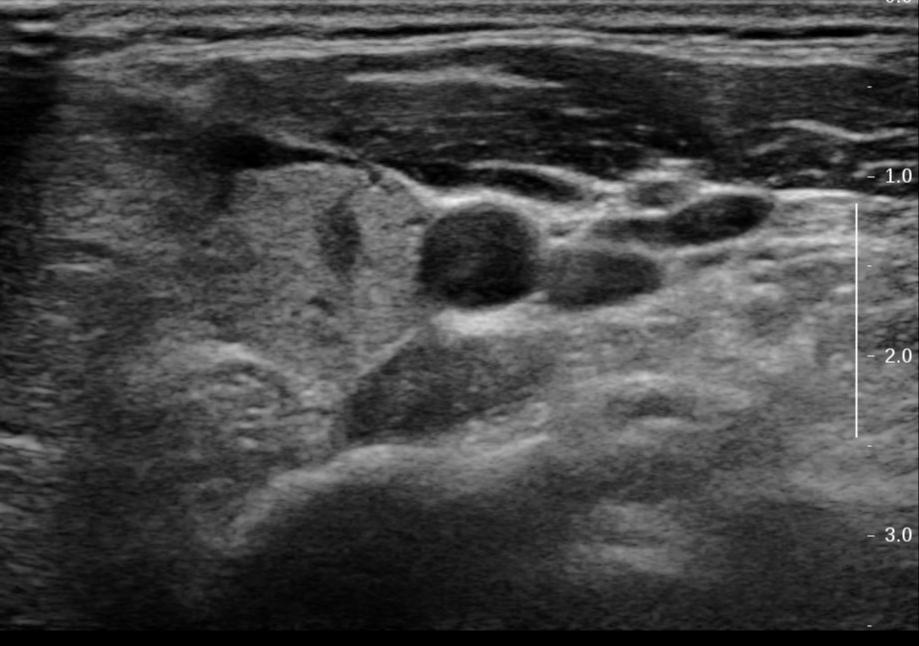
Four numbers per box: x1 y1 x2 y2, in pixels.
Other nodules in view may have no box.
Thyroid sonogram, B-mode.
FINDINGS
The nodule is at (306 175 378 307).
BIOPSY
Malignant nodule.